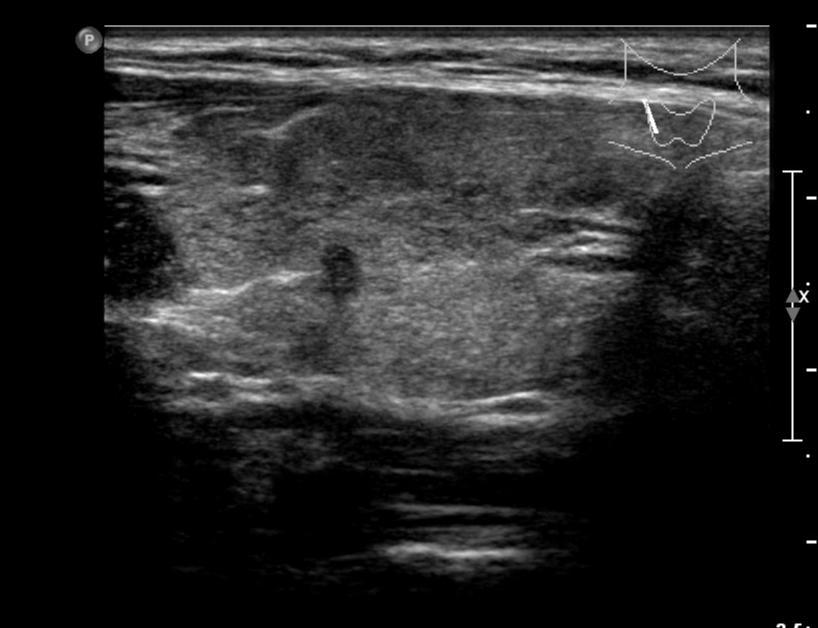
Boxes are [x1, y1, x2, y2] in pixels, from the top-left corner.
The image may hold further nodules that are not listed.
Neck ultrasound showing the thyroid, grey scale.
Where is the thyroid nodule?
[313, 239, 375, 311]
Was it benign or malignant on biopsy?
Malignant.